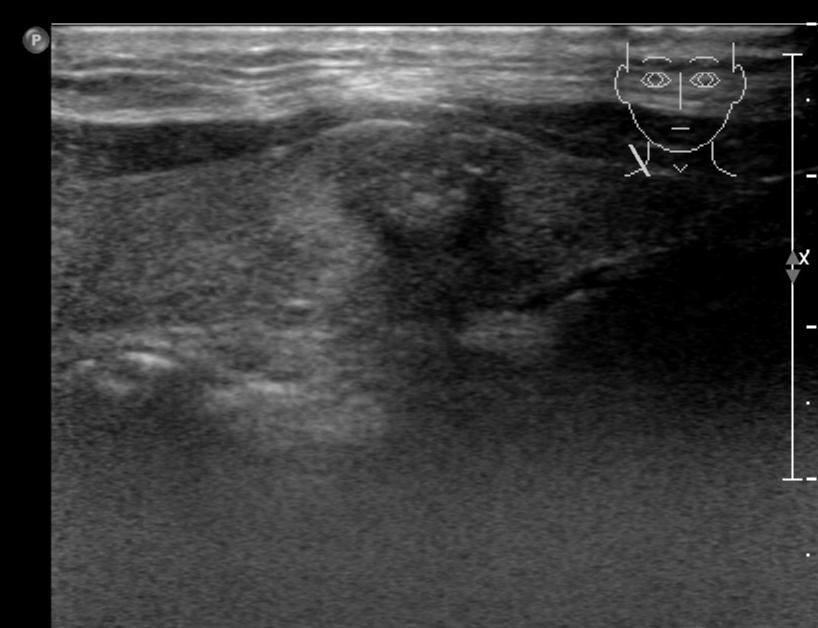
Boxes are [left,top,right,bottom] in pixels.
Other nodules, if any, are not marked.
Ultrasound of the thyroid gland, two-dimensional grey-scale view.
There is a thyroid nodule at [321,117,520,258]. It was malignant on biopsy.